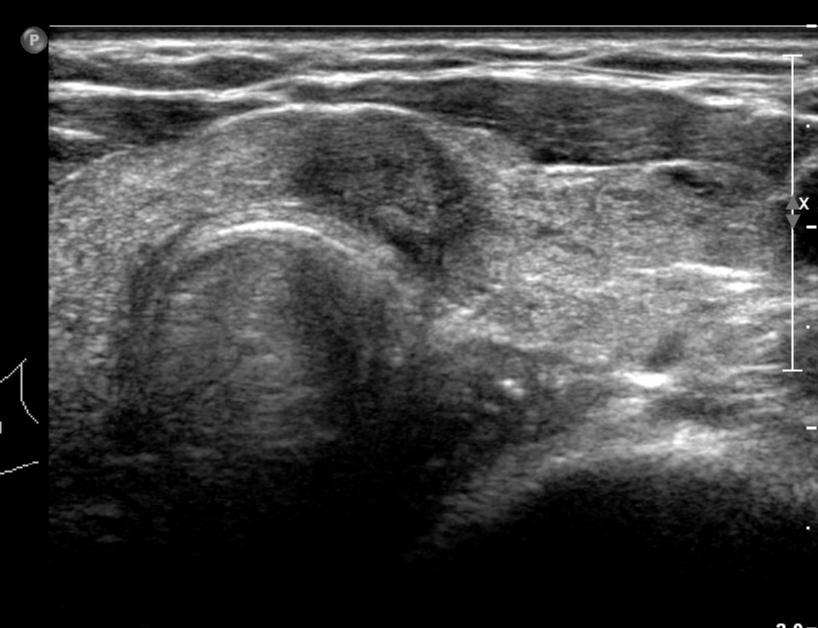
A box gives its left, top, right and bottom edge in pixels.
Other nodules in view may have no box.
Ultrasound of the thyroid gland, two-dimensional grey-scale view.
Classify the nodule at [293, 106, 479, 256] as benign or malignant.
Malignant.